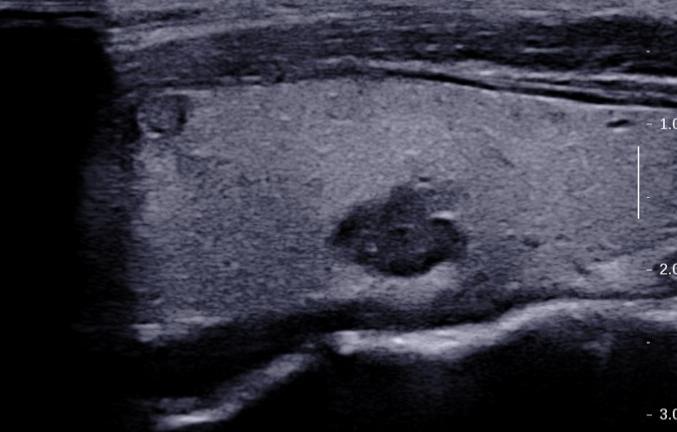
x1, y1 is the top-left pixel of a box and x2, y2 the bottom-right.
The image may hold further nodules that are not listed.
B-mode thyroid ultrasound.
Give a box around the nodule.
(x1=321 y1=175 x2=480 y2=290)
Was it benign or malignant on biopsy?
Malignant on biopsy.